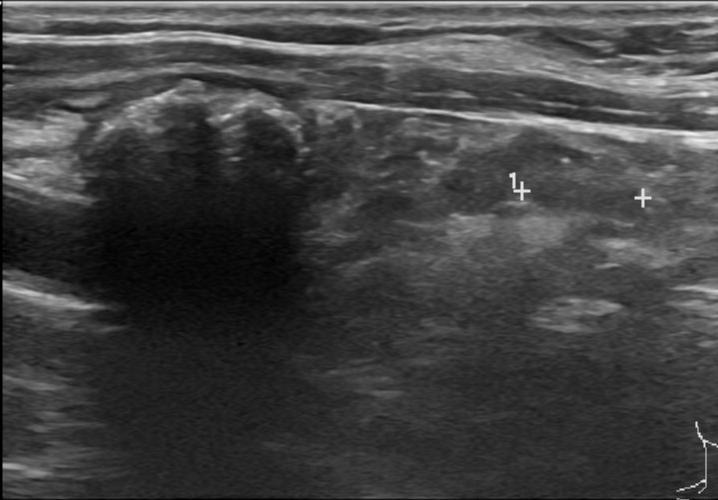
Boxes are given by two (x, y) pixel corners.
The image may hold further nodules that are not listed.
Neck ultrasound showing the thyroid, grey scale.
Findings: The nodule is at (64, 82)-(322, 216).
Pathology: Malignant.